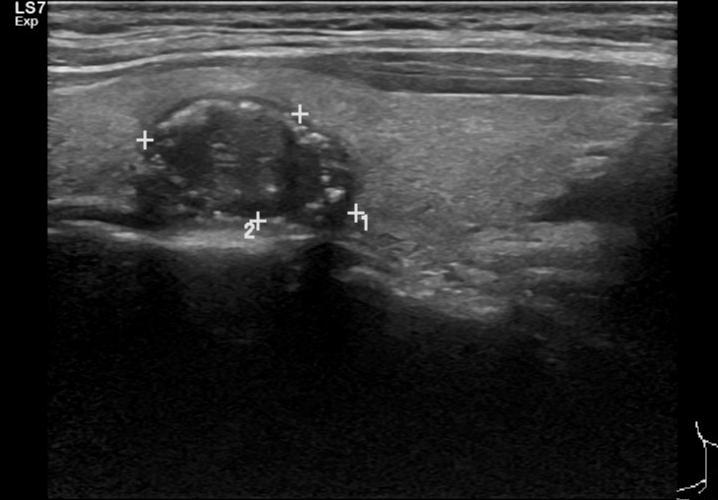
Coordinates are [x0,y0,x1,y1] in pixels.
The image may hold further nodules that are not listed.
Grey-scale thyroid ultrasound image.
Location: [148,90,354,222]
Pathology: malignant